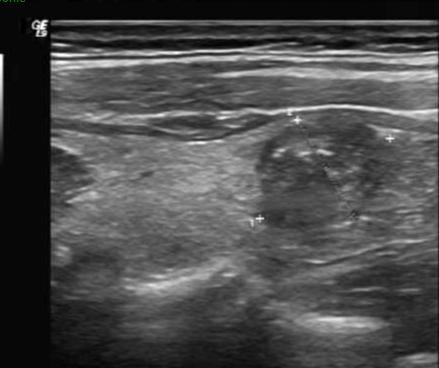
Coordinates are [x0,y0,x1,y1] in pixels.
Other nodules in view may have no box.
Ultrasound of the thyroid gland, two-dimensional grey-scale view.
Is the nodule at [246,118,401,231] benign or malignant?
Biopsy showed a malignant nodule.